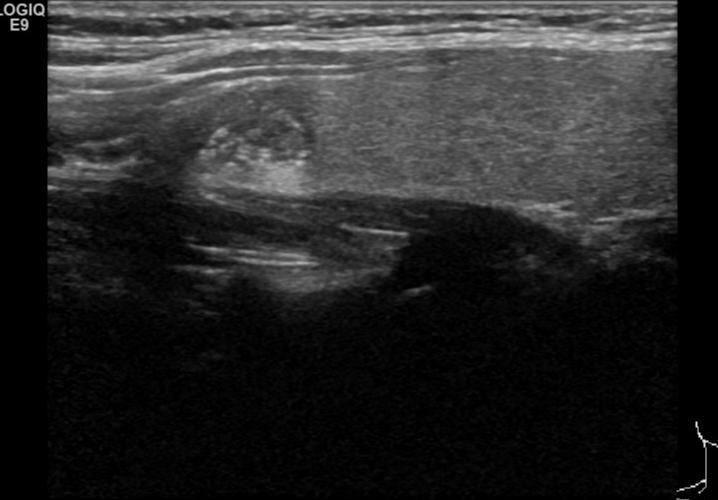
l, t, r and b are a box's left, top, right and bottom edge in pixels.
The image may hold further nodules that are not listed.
Thyroid sonogram, B-mode.
Findings: A thyroid nodule occupies (l=186, t=84, r=323, b=184).
Pathology: Malignant nodule.